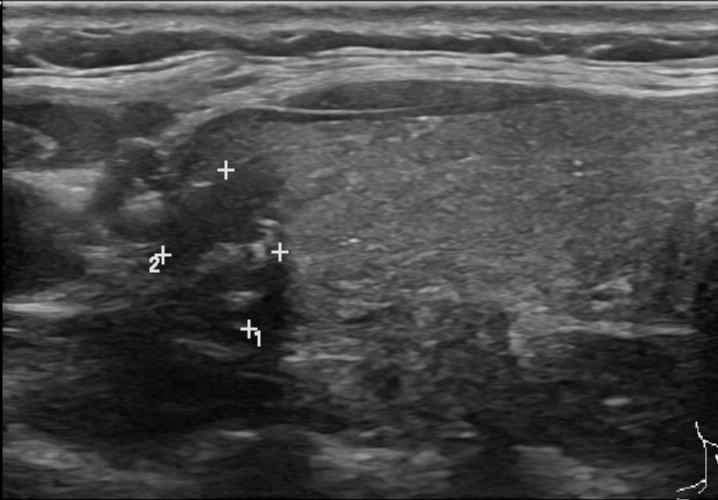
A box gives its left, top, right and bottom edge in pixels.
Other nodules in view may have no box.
Ultrasound of the thyroid gland, two-dimensional grey-scale view.
There is a thyroid nodule at [156, 172, 276, 328]. It was malignant on biopsy.